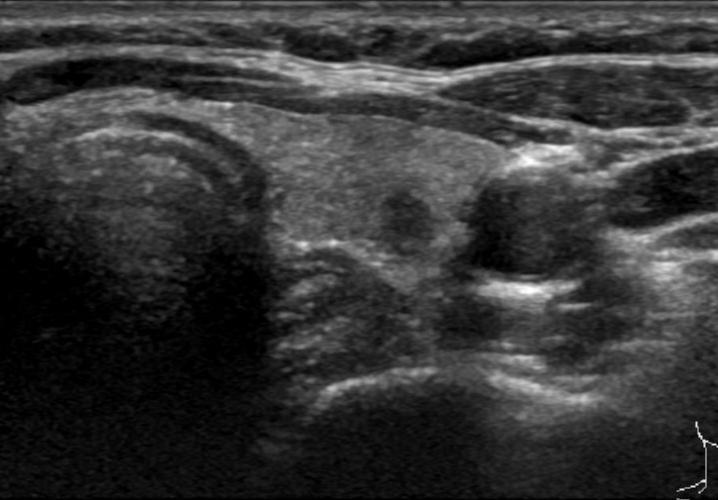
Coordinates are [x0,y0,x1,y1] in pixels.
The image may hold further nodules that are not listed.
Ultrasound of the thyroid gland, two-dimensional grey-scale view.
A thyroid nodule is seen at [374,184,436,255]. Biopsy result: malignant.